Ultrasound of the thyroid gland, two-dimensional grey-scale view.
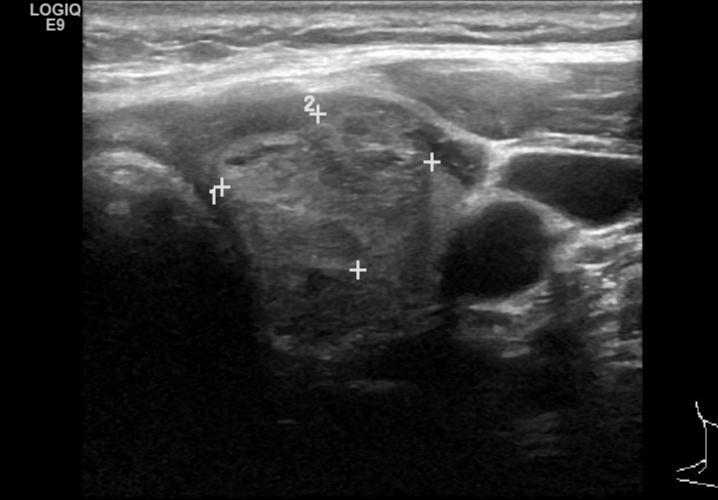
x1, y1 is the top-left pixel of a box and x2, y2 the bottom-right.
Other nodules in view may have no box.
nodule box: (x1=220 y1=122 x2=422 y2=263)
biopsy: malignant